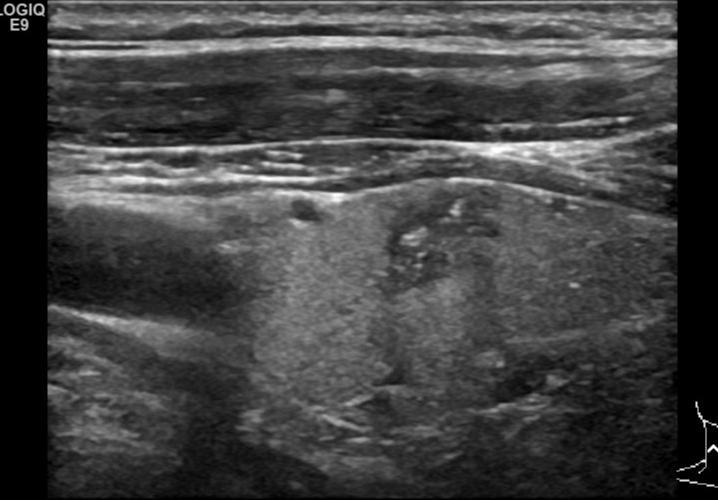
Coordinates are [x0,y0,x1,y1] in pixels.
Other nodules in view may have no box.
This is a B-mode ultrasound image of the thyroid gland.
There is a thyroid nodule at [378,187,502,290]. Its width is about a sixth of the image's. The biopsy-confirmed diagnosis is malignant.